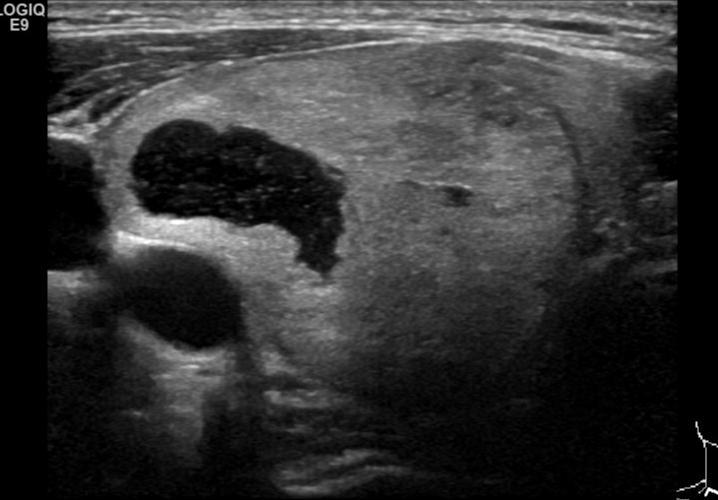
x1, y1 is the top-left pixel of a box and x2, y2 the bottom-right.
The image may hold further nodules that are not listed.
Still image from a thyroid ultrasound examination.
Nodule: (x1=110 y1=59 x2=588 y2=393)
Biopsy result: benign